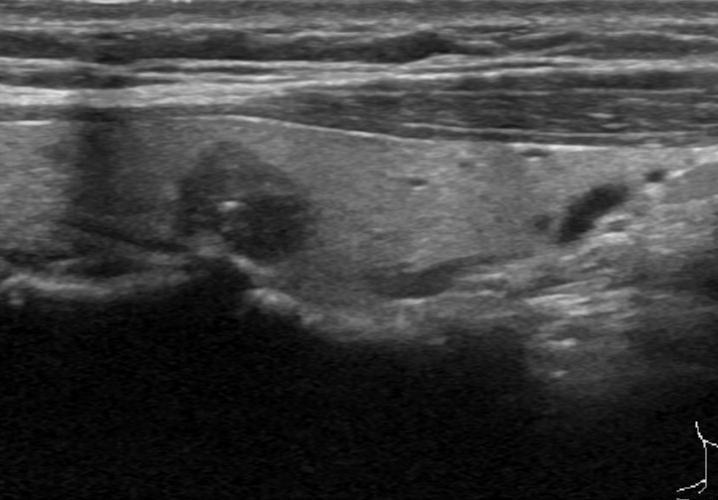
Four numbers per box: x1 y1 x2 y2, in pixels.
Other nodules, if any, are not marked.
Grey-scale thyroid ultrasound image.
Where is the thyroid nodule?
(164 130 320 269)
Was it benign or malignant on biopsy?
Malignant on biopsy.